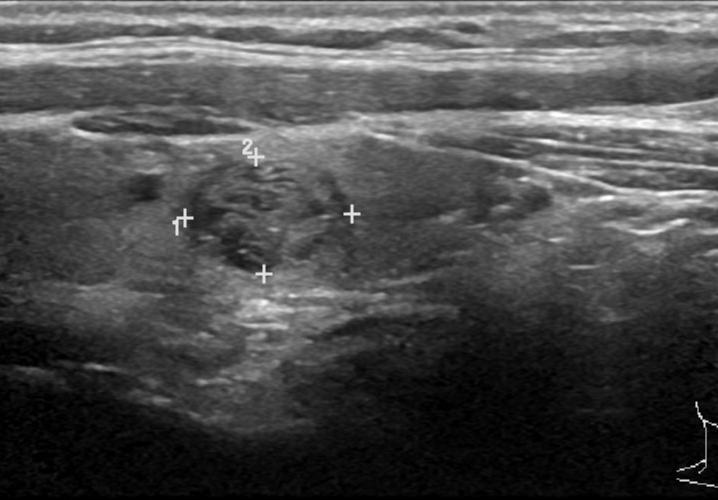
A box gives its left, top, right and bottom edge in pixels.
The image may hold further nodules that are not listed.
B-mode thyroid ultrasound.
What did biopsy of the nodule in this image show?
It was benign on biopsy.
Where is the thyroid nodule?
[188, 156, 348, 269]